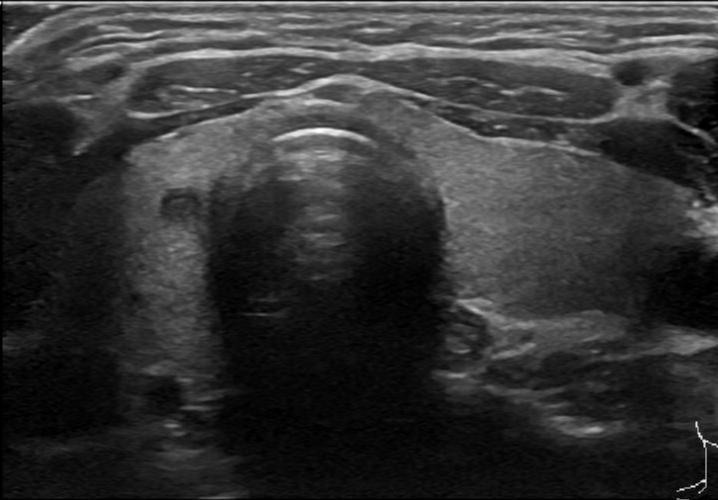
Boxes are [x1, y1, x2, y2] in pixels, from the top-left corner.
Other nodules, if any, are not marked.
Ultrasound of the thyroid gland, two-dimensional grey-scale view.
FINDINGS
There is a thyroid nodule at [151, 177, 206, 233].
BIOPSY
Benign.